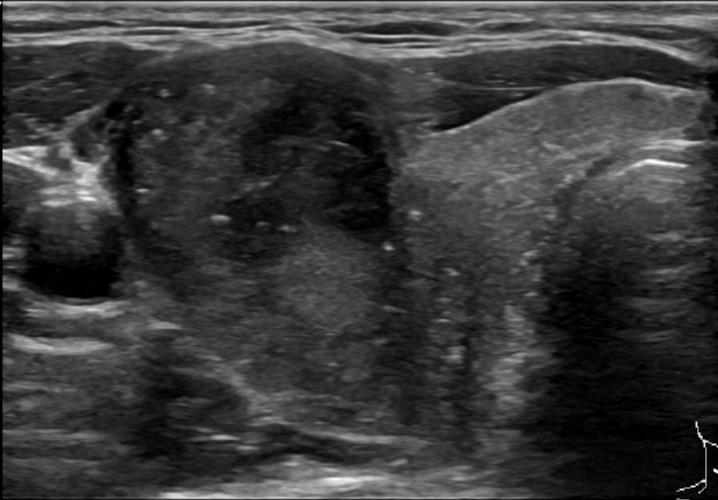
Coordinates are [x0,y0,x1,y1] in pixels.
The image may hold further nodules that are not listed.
Still image from a thyroid ultrasound examination.
Location: [106,42,440,448]
Pathology: malignant